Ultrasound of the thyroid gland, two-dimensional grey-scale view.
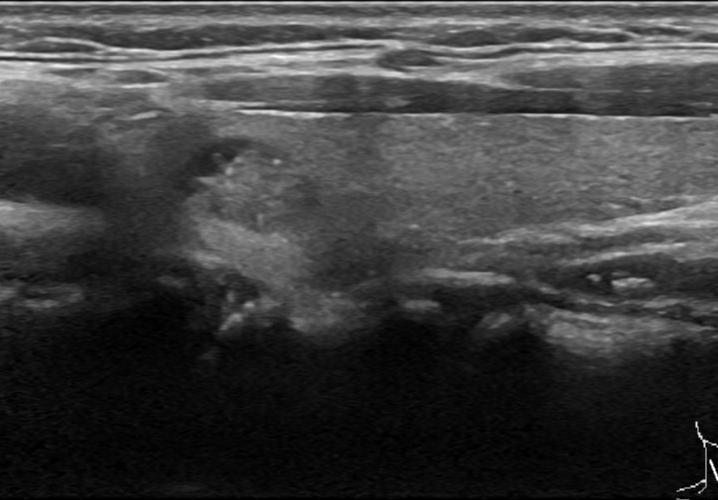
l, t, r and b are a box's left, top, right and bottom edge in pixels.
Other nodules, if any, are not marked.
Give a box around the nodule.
(l=177, t=130, r=320, b=242)
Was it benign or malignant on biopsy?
Biopsy showed a benign nodule.